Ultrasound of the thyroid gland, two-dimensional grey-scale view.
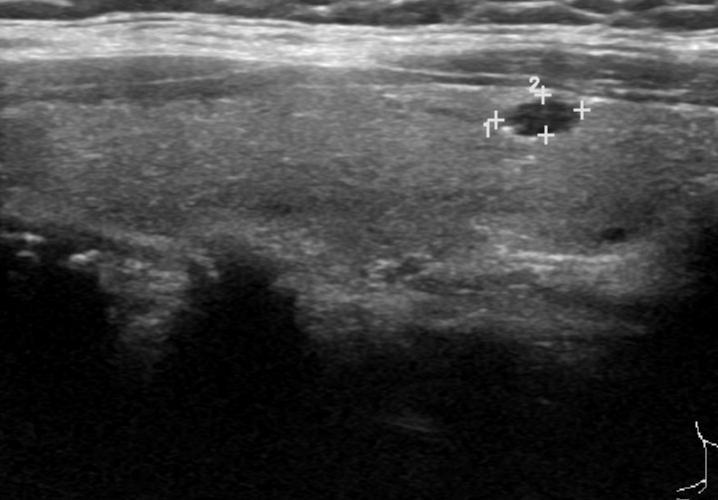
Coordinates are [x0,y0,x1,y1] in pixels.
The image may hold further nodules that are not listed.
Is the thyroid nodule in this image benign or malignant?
It was benign on biopsy.
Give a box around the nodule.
[500,99,581,137]